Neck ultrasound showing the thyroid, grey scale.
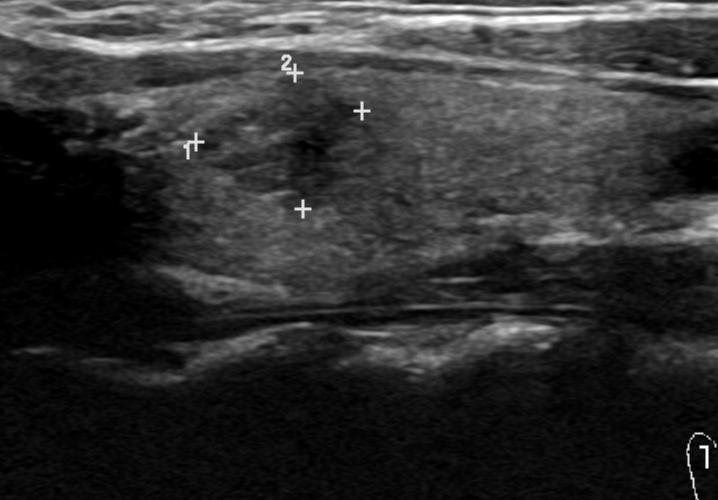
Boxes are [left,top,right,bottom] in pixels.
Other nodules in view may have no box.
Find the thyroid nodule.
[191,81,352,200]
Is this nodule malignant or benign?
Biopsy showed a malignant nodule.